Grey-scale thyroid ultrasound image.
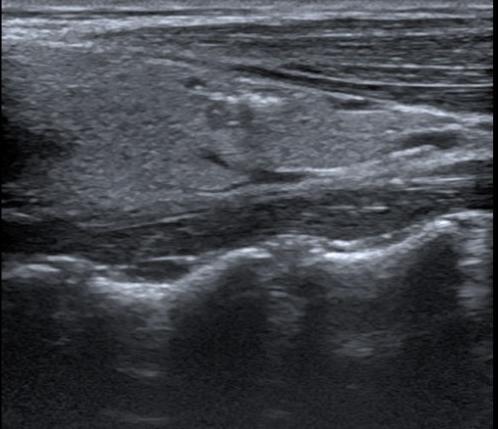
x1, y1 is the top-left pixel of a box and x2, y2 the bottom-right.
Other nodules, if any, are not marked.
A nodule lies at (x1=186 y1=80 x2=297 y2=129). Its width is about a fifth of the image's. The biopsy-confirmed diagnosis is malignant.